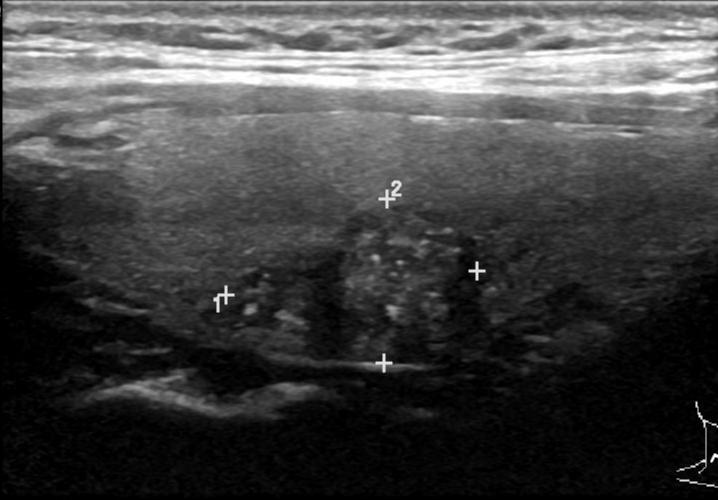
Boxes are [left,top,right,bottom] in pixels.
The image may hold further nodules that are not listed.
Ultrasound of the thyroid gland, two-dimensional grey-scale view.
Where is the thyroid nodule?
At [228,200,469,355].
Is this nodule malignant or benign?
It was malignant on biopsy.